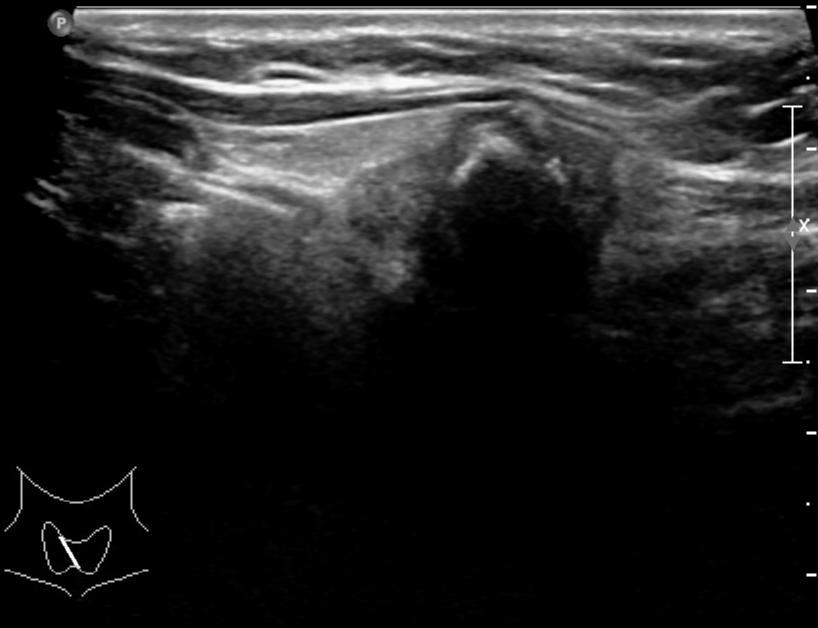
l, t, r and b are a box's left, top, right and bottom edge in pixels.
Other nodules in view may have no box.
This is a B-mode ultrasound image of the thyroid gland.
At (l=436, t=100, r=588, b=215) there is a thyroid nodule that proved malignant on biopsy.